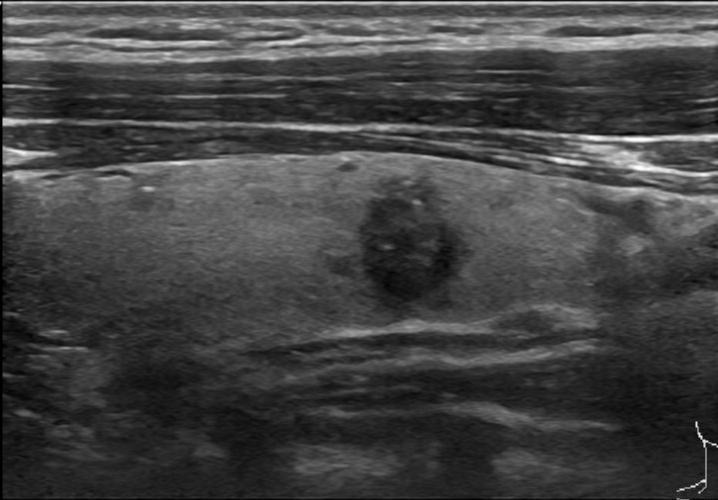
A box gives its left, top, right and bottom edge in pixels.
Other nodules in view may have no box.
B-mode thyroid ultrasound.
Ultrasound: A thyroid nodule is seen at [350, 164, 476, 315]. It spans about a sixth of the image width.
Biopsy: Malignant nodule.